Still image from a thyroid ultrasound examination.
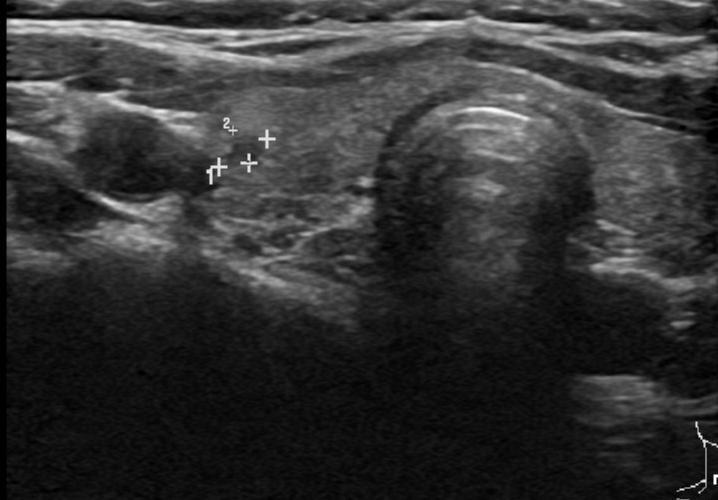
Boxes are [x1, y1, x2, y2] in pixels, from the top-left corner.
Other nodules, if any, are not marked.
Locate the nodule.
[219, 137, 259, 159]
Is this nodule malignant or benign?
It was benign on biopsy.